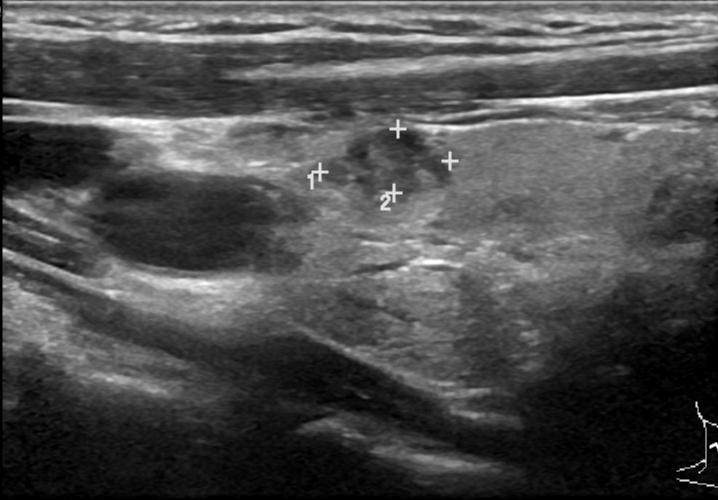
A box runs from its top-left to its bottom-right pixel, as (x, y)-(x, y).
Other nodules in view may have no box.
Still image from a thyroid ultrasound examination.
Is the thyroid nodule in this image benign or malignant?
Biopsy showed a malignant nodule.
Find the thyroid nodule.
(317, 126)-(445, 196)